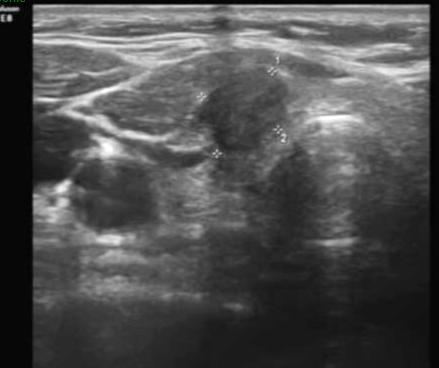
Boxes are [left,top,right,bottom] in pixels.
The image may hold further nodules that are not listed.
Thyroid sonogram, B-mode.
Location: [197,61,294,155]
Pathology: malignant